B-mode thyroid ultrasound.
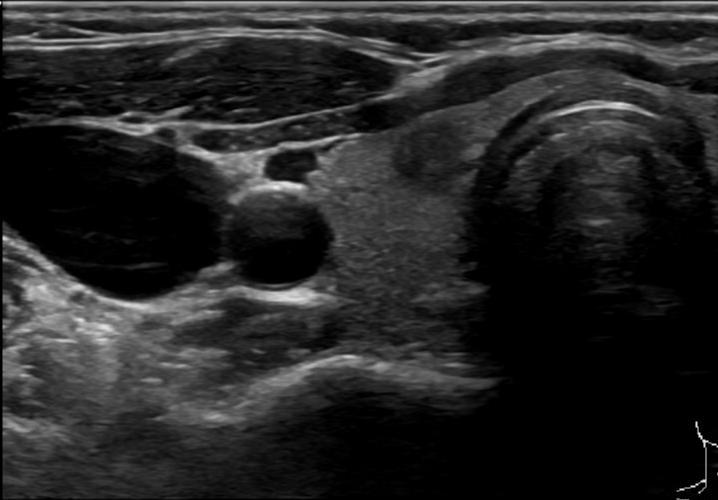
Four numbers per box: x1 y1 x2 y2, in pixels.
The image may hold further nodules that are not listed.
Ultrasound: There is a thyroid nodule at (384 99 482 201).
Biopsy: Malignant.